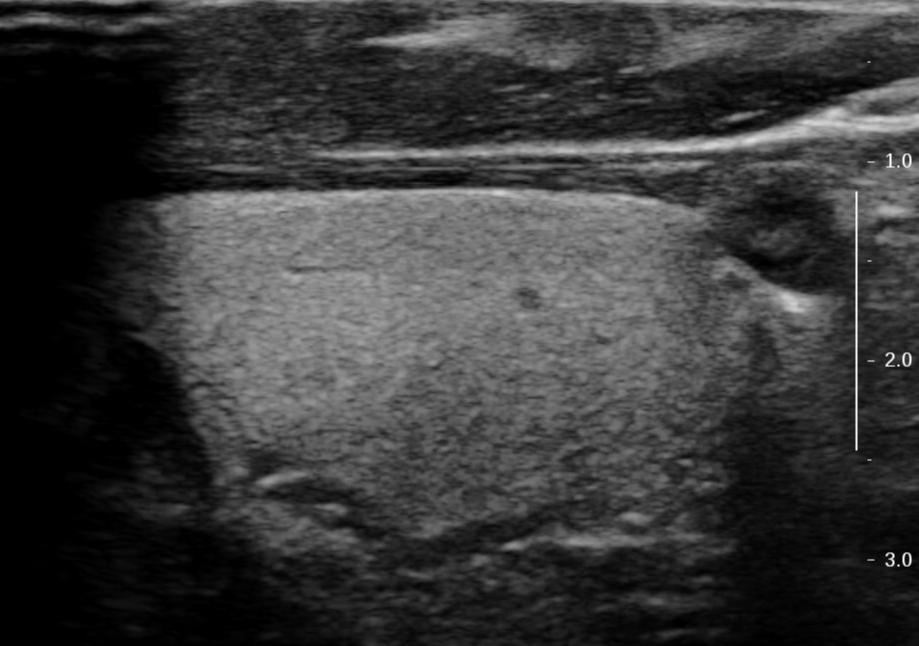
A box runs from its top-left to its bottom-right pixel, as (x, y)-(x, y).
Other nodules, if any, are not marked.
B-mode ultrasound of the thyroid.
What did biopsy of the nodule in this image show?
It was benign on biopsy.
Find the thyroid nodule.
At (504, 271)-(550, 319).